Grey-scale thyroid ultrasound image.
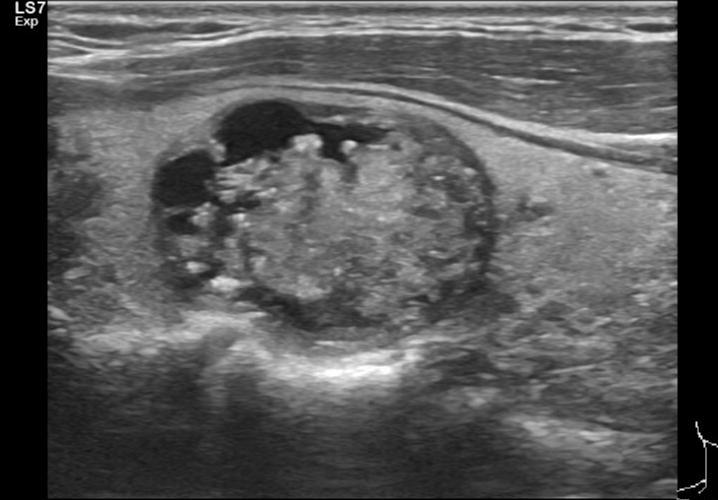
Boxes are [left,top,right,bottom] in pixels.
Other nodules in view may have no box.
Findings: A nodule lies at [138,90,500,357]. It spans about half of the image width.
Pathology: Malignant.